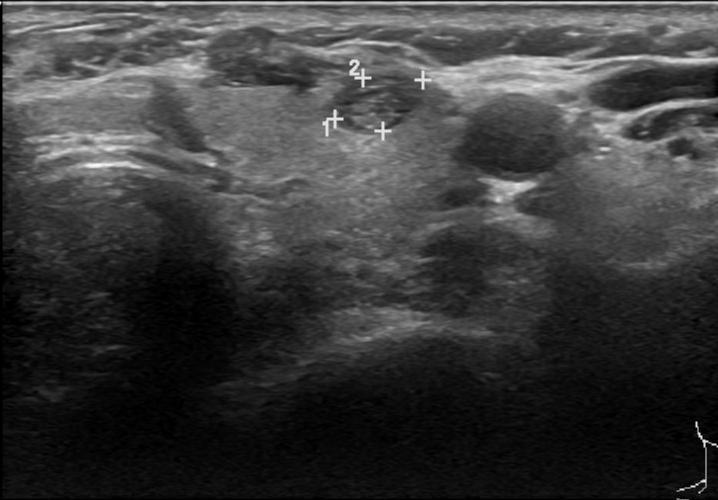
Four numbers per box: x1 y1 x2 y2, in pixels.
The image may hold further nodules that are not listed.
Grey-scale thyroid ultrasound image.
The nodule is at (329 75 430 138). It spans about an eighth of the image width. Benign on biopsy.